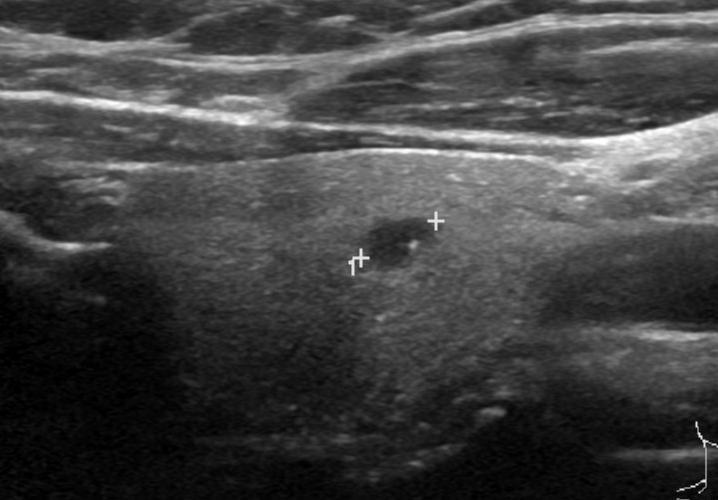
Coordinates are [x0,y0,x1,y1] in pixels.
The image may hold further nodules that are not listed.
B-mode ultrasound of the thyroid.
At [357,210,433,279] there is a thyroid nodule that proved benign on biopsy.